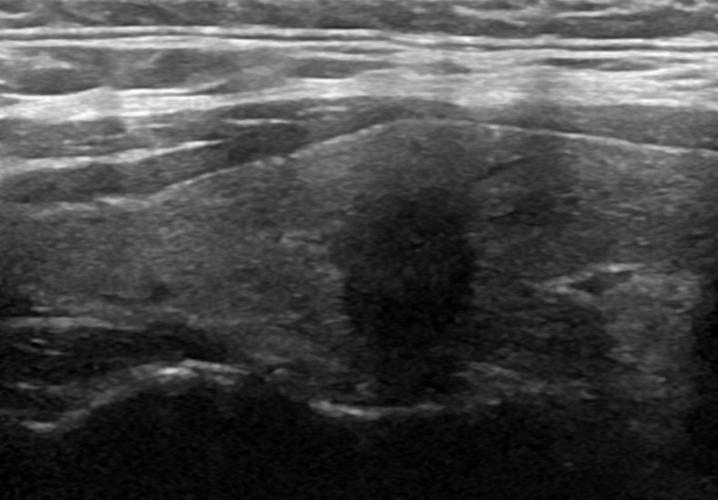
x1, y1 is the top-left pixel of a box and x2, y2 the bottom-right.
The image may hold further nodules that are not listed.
Ultrasound of the thyroid gland, two-dimensional grey-scale view.
Finding: A nodule lies at (x1=319 y1=183 x2=481 y2=361).
Outcome: Malignant.